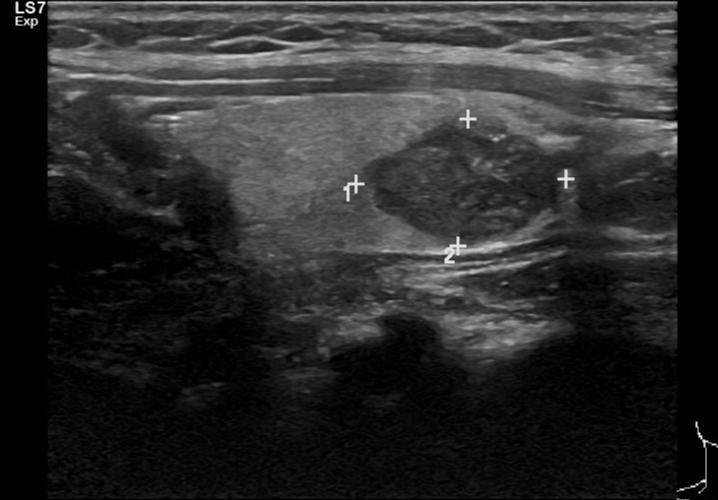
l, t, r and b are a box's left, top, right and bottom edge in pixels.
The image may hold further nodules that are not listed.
Grey-scale thyroid ultrasound image.
Biopsy result: malignant
Nodule: (l=365, t=129, r=562, b=246)